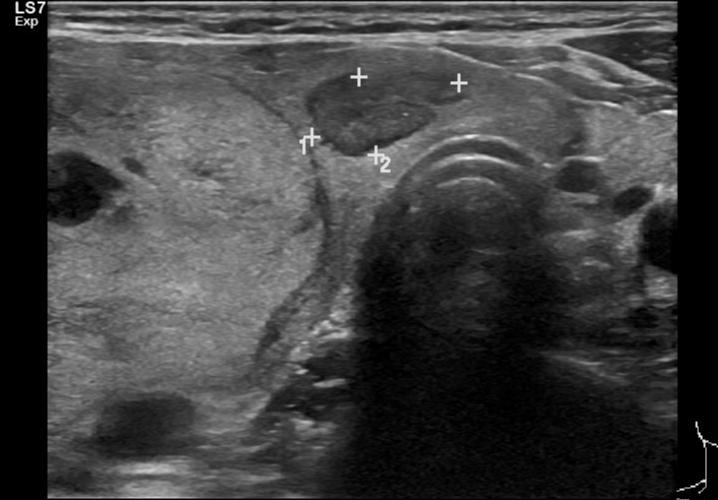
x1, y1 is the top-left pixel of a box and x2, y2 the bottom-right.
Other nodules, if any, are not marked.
This is a B-mode ultrasound image of the thyroid gland.
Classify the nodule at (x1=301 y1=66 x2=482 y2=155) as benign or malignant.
Malignant on biopsy.